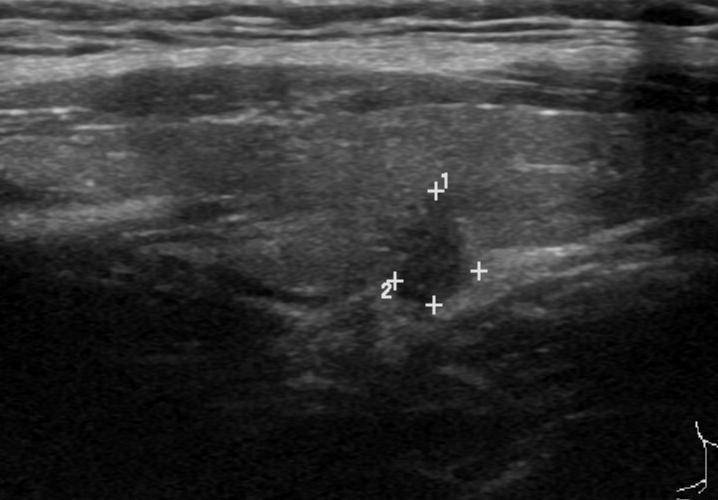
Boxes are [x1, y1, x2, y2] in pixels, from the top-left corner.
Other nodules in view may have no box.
Ultrasound of the thyroid gland, two-dimensional grey-scale view.
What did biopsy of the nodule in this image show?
Malignant on biopsy.
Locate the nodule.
The nodule is at [400, 200, 473, 307].